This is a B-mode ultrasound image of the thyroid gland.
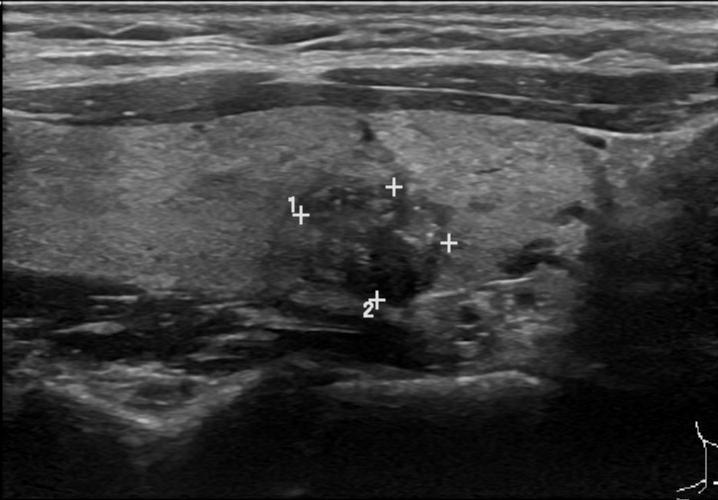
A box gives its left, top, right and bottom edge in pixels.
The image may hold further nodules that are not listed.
A thyroid nodule is seen at [296, 179, 441, 294]. Biopsy confirmed a malignant nodule.